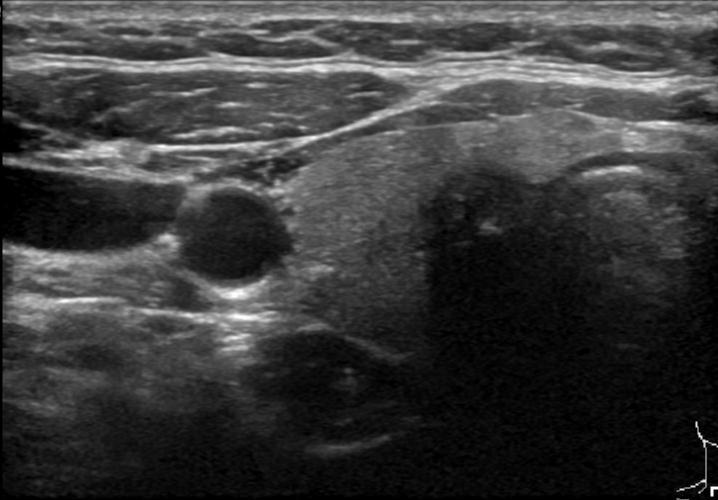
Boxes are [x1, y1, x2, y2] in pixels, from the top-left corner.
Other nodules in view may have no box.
This is a B-mode ultrasound image of the thyroid gland.
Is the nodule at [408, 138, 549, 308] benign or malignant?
It was malignant on biopsy.